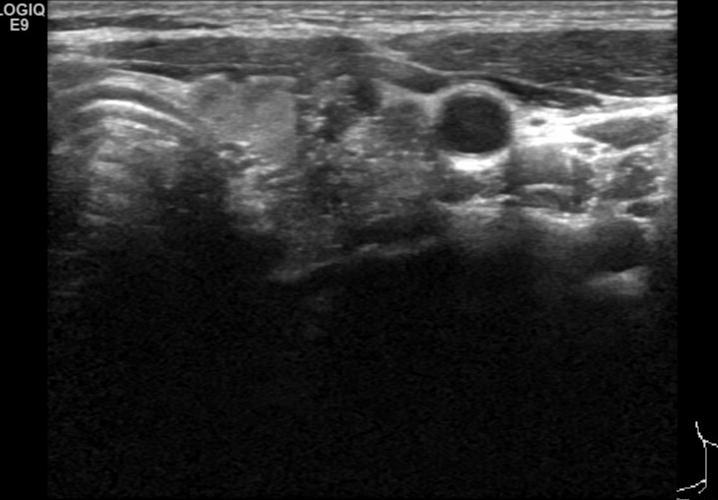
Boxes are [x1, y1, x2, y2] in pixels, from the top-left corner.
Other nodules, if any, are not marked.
Grey-scale thyroid ultrasound image.
Finding: A nodule lies at [290, 59, 441, 232].
Outcome: Malignant nodule.